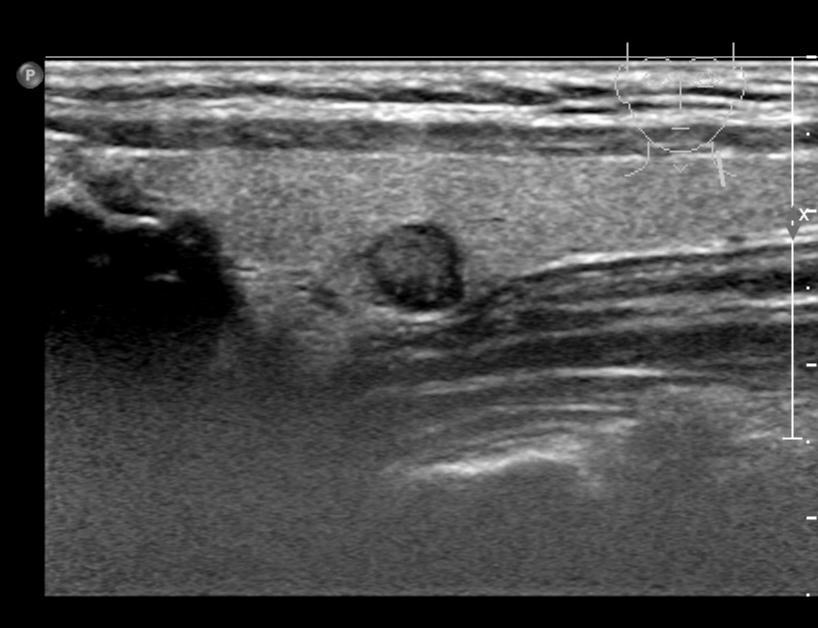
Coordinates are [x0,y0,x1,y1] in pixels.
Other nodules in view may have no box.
Neck ultrasound showing the thyroid, grey scale.
{"nodules": [{"box": [353,213,482,325]}], "biopsy": "malignant"}